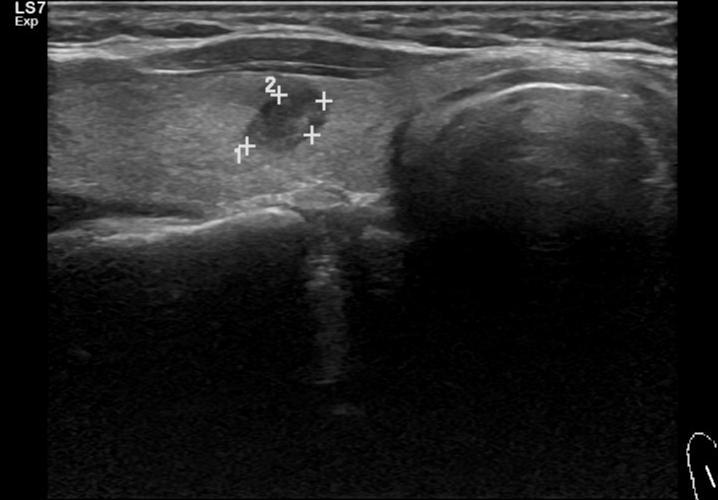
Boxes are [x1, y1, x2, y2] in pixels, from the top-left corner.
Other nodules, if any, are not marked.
This is a B-mode ultrasound image of the thyroid gland.
A malignant thyroid nodule, confirmed by biopsy, at [247, 85, 328, 155].